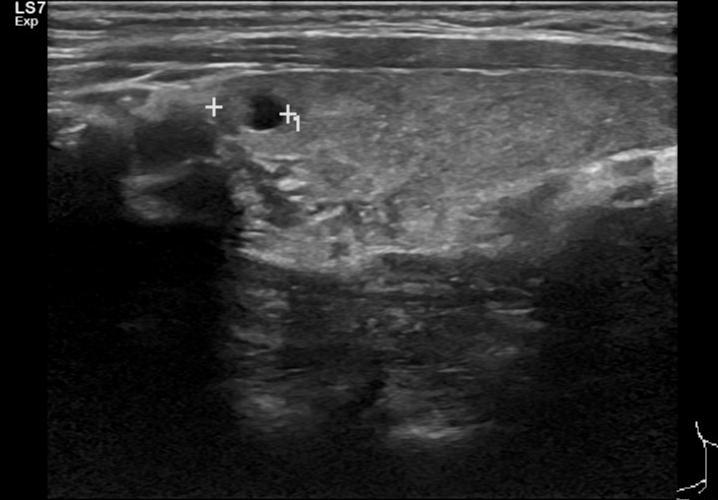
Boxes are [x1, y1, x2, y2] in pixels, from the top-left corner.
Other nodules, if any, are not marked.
Still image from a thyroid ultrasound examination.
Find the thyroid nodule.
The nodule is at [223, 90, 286, 131].
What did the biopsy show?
It was benign on biopsy.